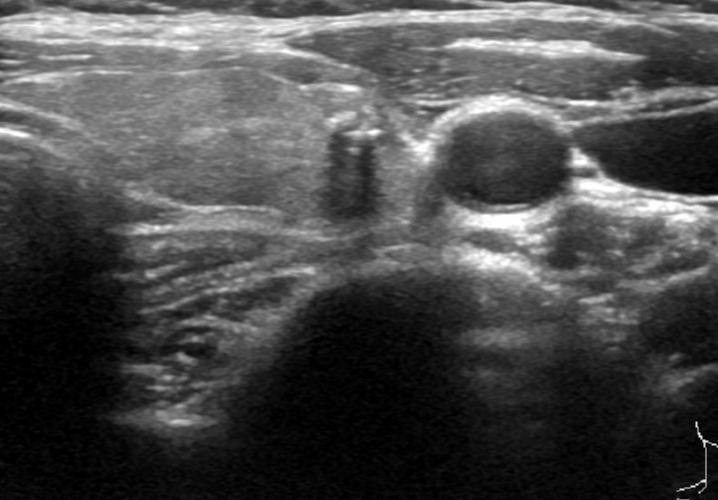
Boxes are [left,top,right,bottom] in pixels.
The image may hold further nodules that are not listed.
Ultrasound of the thyroid gland, two-dimensional grey-scale view.
{"nodules": [{"box": [319,91,390,159]}], "biopsy": "malignant"}